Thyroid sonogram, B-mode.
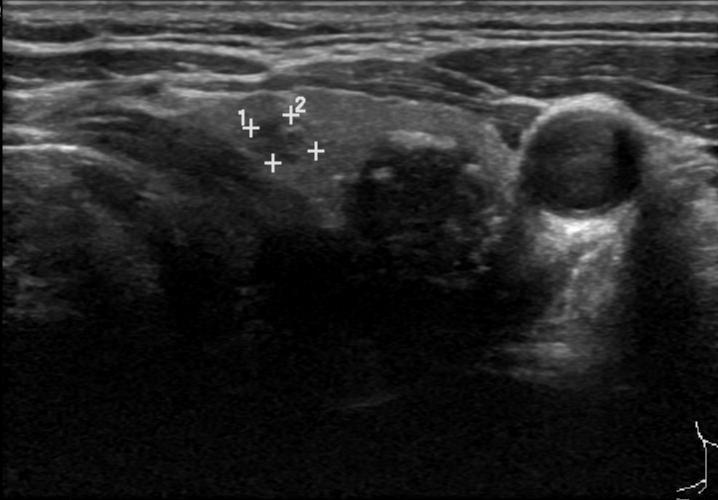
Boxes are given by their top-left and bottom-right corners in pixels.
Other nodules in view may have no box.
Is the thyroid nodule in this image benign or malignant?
Malignant.
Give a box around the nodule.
At (346,122) to (518,264).